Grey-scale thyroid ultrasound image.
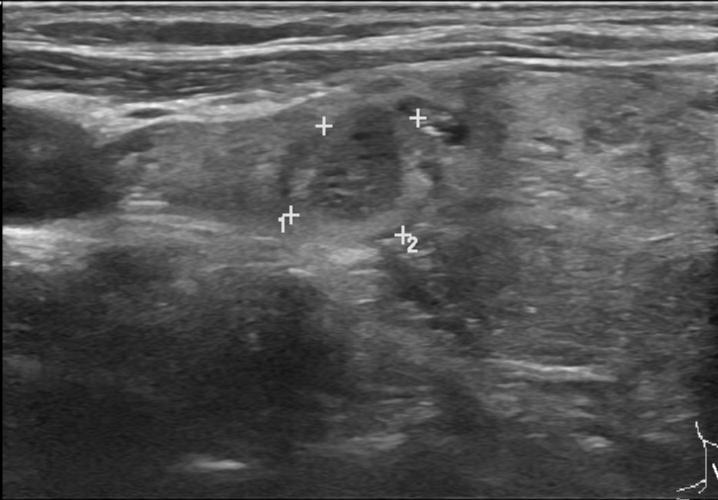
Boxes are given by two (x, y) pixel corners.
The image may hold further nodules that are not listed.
Findings: There is a thyroid nodule at (283, 106)-(437, 229).
Pathology: Benign.